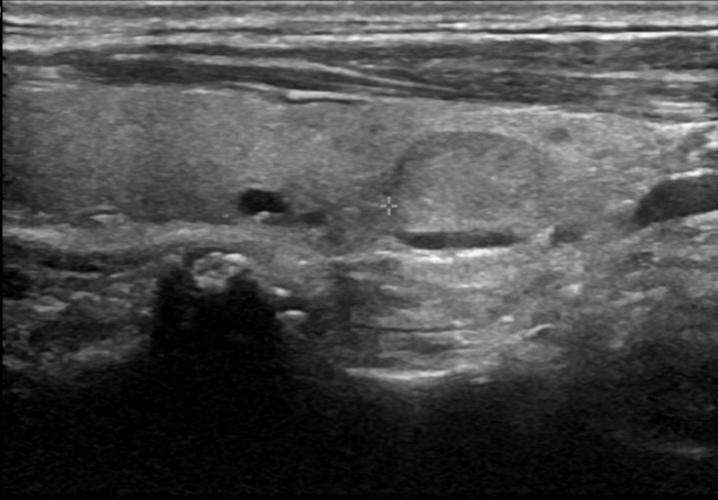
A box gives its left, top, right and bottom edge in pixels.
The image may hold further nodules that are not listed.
Ultrasound of the thyroid gland, two-dimensional grey-scale view.
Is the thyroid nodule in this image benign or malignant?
It was benign on biopsy.
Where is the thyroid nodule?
At [385, 125, 567, 262].